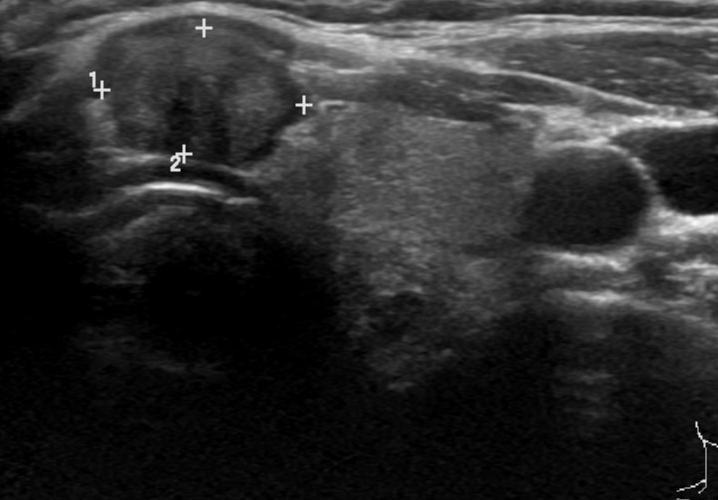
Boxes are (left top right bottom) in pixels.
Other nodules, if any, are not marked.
Still image from a thyroid ultrasound examination.
Findings: A thyroid nodule occupies (99 18 304 166).
Pathology: Malignant.